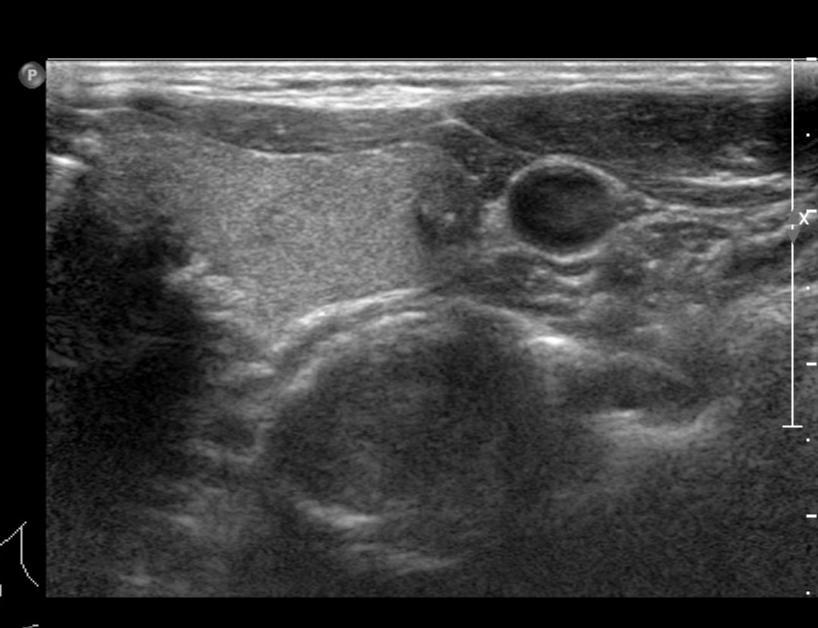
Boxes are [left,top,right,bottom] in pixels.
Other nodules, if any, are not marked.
Grey-scale thyroid ultrasound image.
Biopsy result: malignant
Nodule: [404,163,486,245]